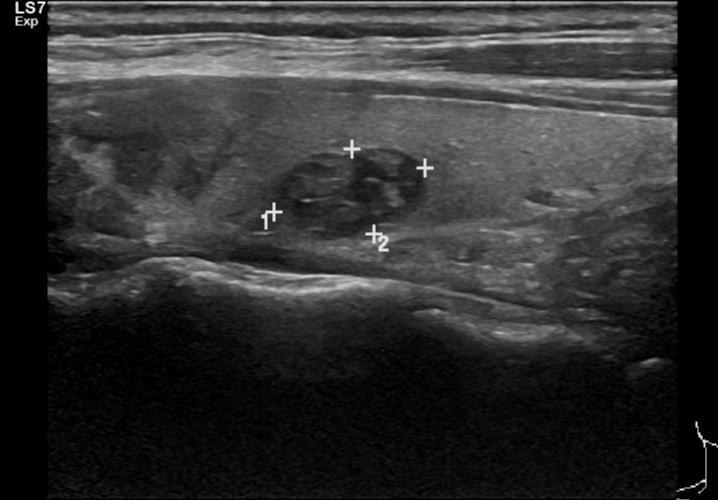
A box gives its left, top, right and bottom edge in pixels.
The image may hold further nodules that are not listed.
Grey-scale thyroid ultrasound image.
Benign nodule (biopsy-confirmed): [276, 141, 429, 236].